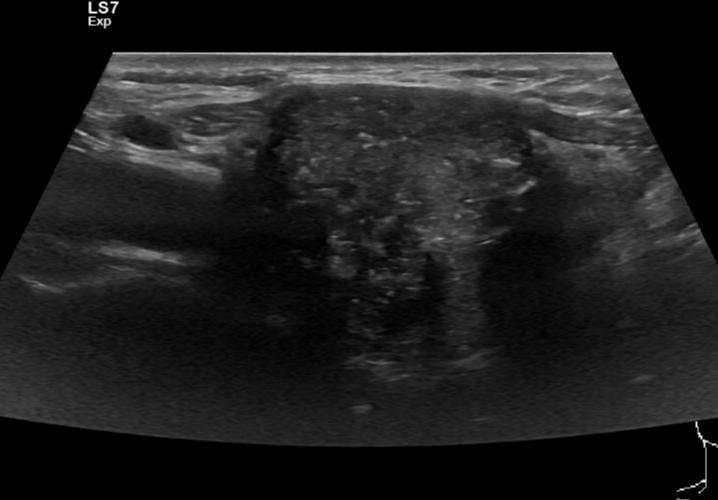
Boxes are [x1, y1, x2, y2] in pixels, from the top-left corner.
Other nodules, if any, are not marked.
Still image from a thyroid ultrasound examination.
Nodule: [262, 90, 544, 400]
Biopsy result: malignant